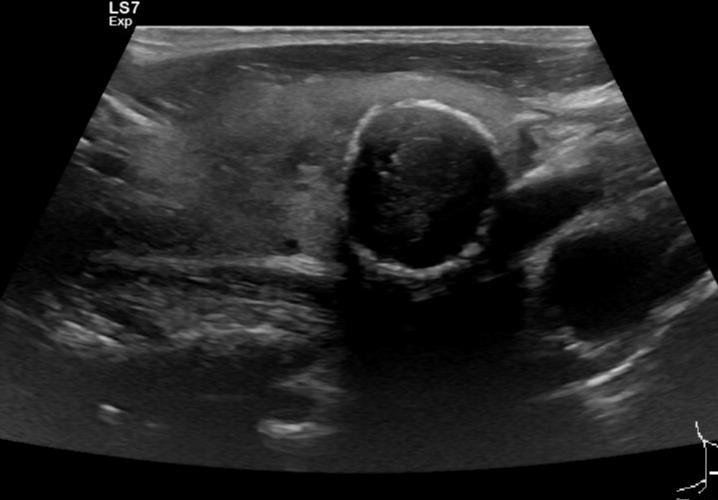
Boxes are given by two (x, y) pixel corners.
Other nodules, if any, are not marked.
This is a B-mode ultrasound image of the thyroid gland.
nodule box: (333, 85)-(511, 280)
biopsy: malignant